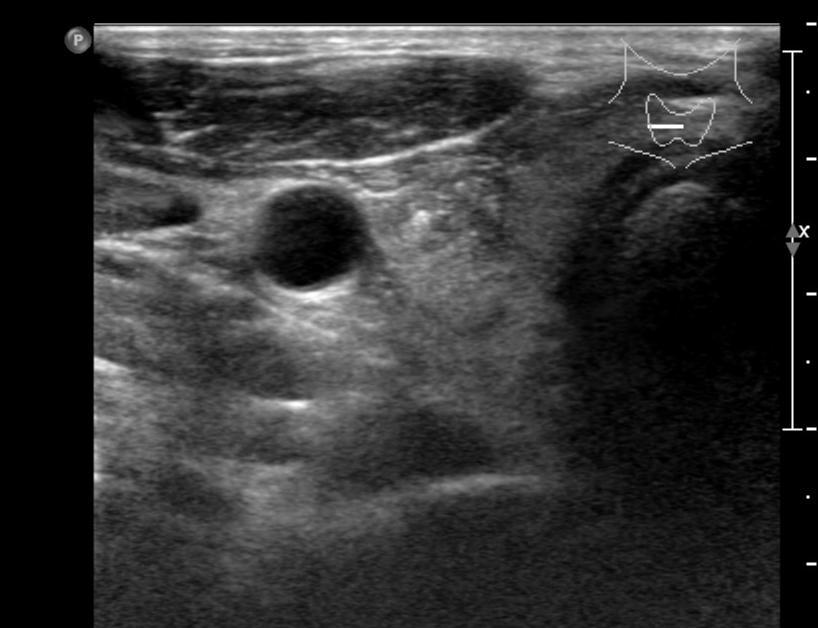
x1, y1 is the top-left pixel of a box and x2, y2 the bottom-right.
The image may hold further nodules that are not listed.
B-mode thyroid ultrasound.
Ultrasound: Thyroid nodule at (x1=407 y1=167 x2=521 y2=265). Its width is about an eighth of the image's.
Biopsy: Malignant nodule.